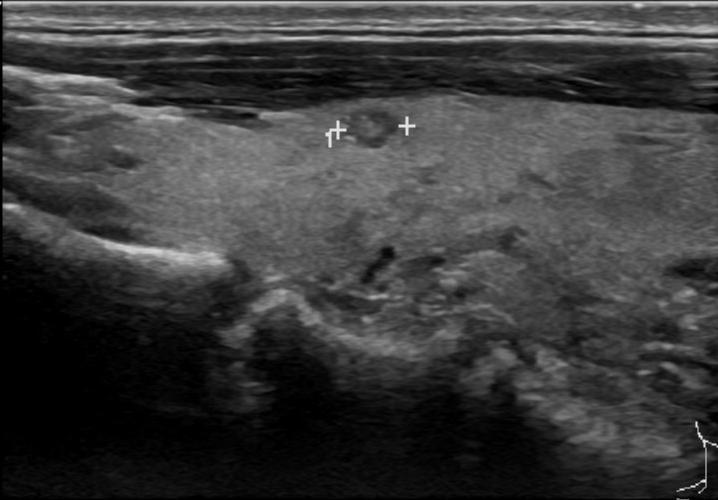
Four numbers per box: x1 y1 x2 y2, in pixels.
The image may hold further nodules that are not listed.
Neck ultrasound showing the thyroid, grey scale.
There is a thyroid nodule at (341 104 399 149). Biopsy confirmed a benign nodule.